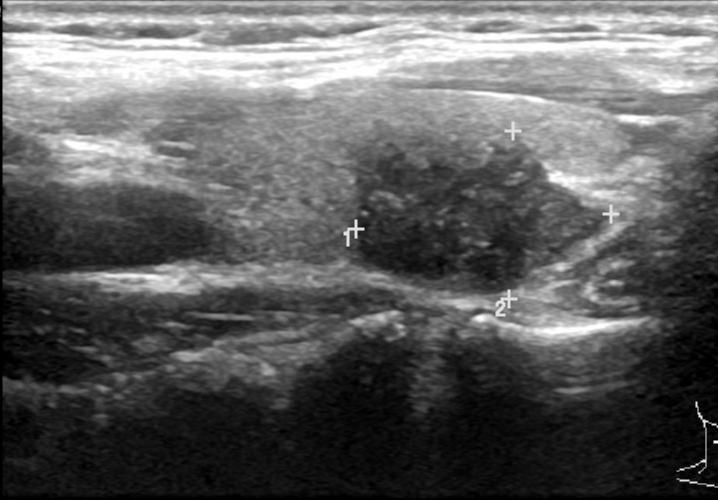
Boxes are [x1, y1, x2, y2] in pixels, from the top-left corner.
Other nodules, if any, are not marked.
This is a B-mode ultrasound image of the thyroid gland.
Ultrasound: A nodule lies at [348, 123, 607, 298]. It spans about a third of the image width.
Biopsy: Malignant.